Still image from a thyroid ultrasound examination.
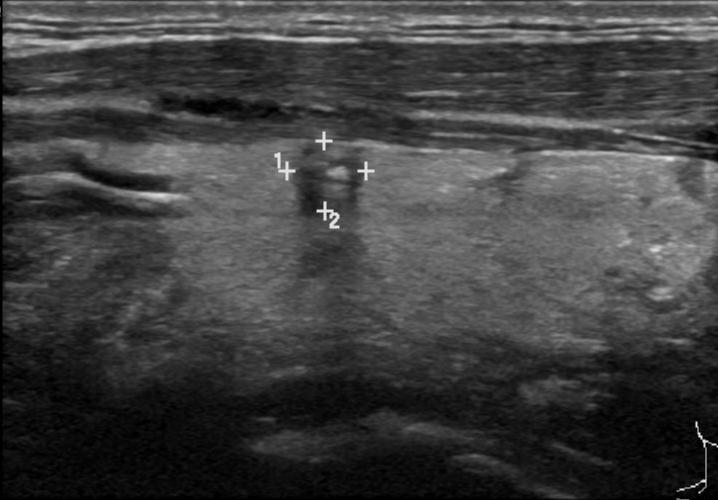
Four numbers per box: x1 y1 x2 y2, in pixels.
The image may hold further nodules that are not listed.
A thyroid nodule occupies (285 140 362 214). The biopsy-confirmed diagnosis is malignant.